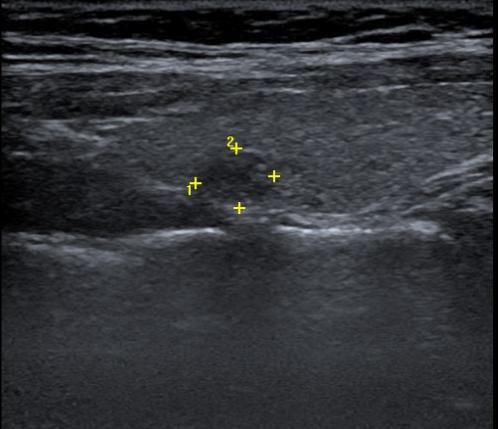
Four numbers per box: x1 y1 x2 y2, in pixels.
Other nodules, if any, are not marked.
Thyroid sonogram, B-mode.
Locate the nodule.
The nodule is at (201 150 268 201).
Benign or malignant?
Biopsy showed a benign nodule.